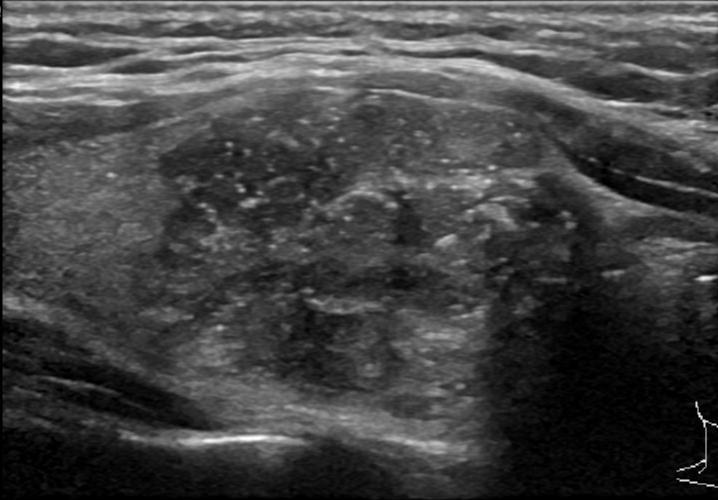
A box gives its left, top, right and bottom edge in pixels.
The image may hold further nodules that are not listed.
B-mode ultrasound of the thyroid.
A malignant thyroid nodule, confirmed by biopsy, at [151, 92, 582, 410]. It spans about three fifths of the image width.